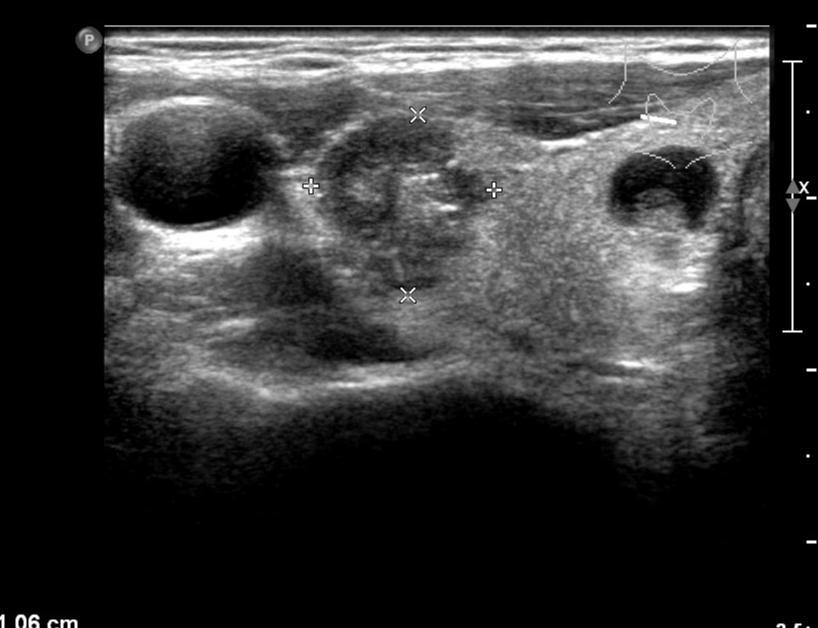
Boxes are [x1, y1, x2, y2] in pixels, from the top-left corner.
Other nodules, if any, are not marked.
Neck ultrasound showing the thyroid, grey scale.
The nodule is at [313, 113, 466, 289]. Biopsy showed it to be malignant.